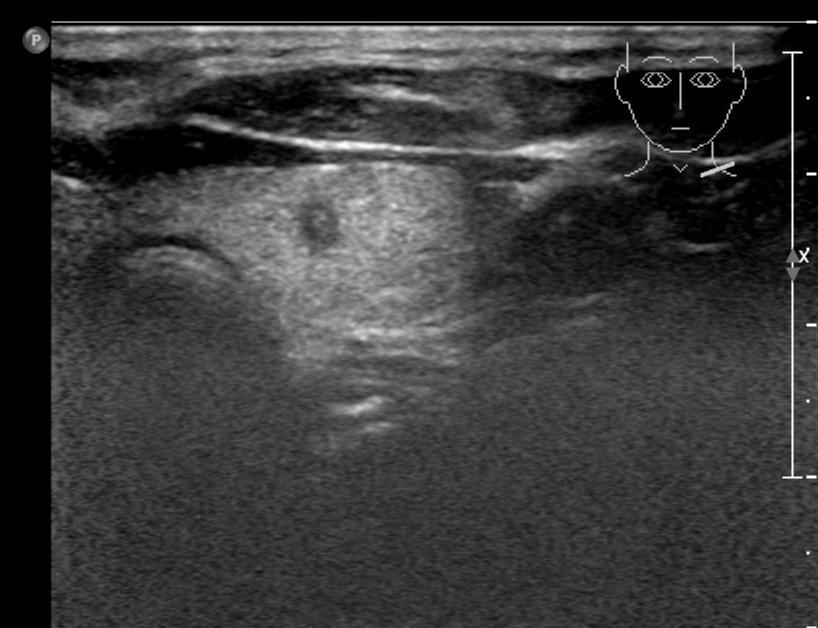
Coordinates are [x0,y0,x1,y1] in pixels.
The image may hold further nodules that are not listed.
Thyroid sonogram, B-mode.
Biopsy-proven malignant nodule at [291,192,346,251].